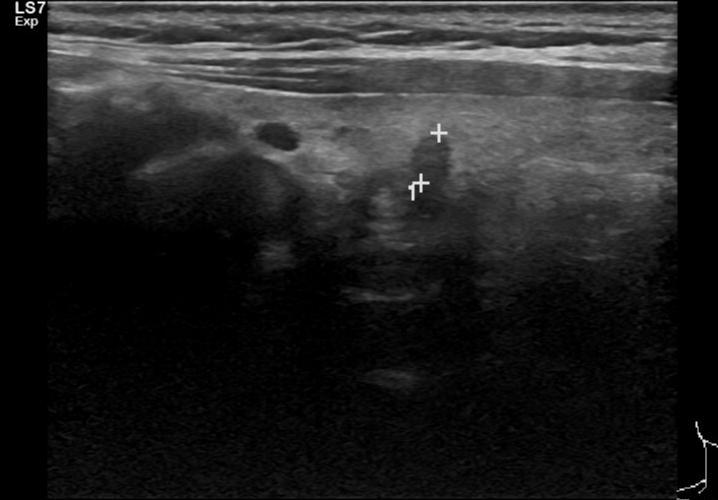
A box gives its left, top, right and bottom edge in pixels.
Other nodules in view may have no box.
Neck ultrasound showing the thyroid, grey scale.
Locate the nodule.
At [409, 134, 460, 180].
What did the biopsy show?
Malignant.